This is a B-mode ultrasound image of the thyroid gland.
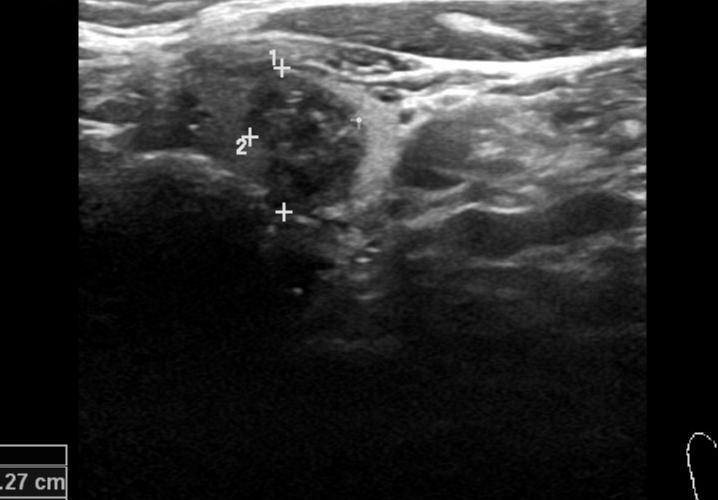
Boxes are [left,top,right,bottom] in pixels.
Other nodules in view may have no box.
{"nodules": [{"box": [241,67,370,212]}], "biopsy": "malignant"}